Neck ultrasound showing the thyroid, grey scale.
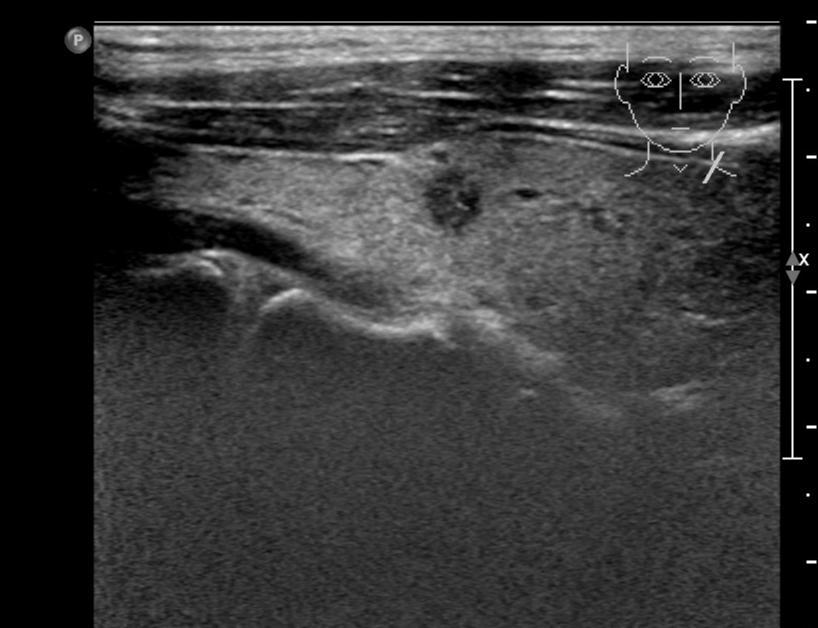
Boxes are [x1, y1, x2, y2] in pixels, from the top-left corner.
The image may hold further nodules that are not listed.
A thyroid nodule is seen at [409, 150, 499, 241]. It spans about a tenth of the image width. Biopsy result: malignant.